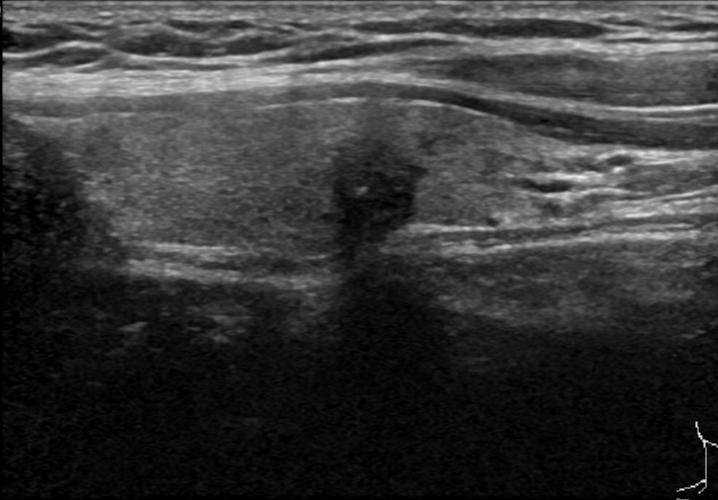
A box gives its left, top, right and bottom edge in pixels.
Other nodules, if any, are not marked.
Grey-scale thyroid ultrasound image.
The nodule is at [309, 122, 437, 250]. It spans about a sixth of the image width. Biopsy result: malignant.